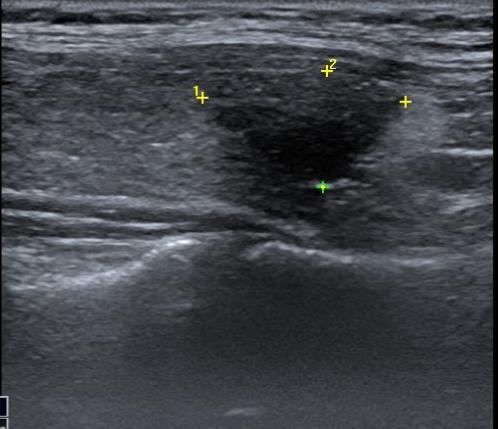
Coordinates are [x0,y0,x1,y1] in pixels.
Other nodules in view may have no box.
Neck ultrasound showing the thyroid, grey scale.
Findings: The nodule is at [213,66,393,178].
Pathology: Benign nodule.